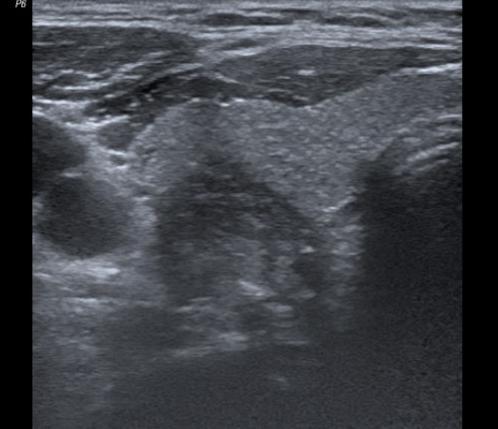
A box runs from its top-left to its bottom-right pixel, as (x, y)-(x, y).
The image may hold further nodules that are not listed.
Thyroid sonogram, B-mode.
A thyroid nodule is seen at (137, 144)-(332, 320). It spans about two fifths of the image width. Malignant on biopsy.